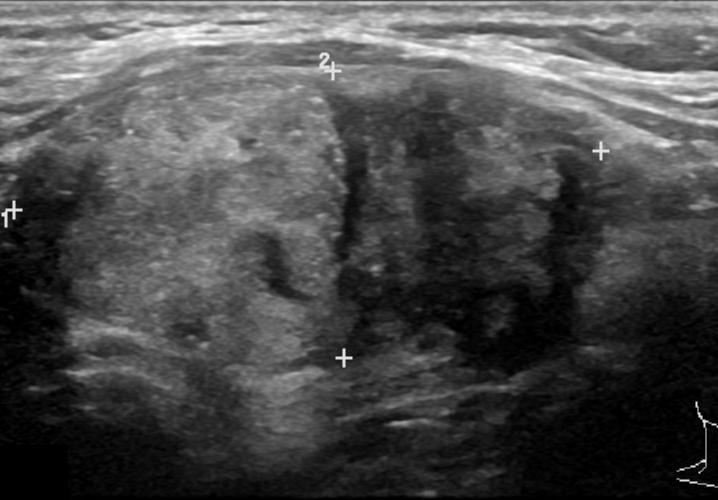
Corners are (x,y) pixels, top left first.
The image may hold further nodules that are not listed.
Grey-scale thyroid ultrasound image.
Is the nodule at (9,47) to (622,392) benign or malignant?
Malignant.